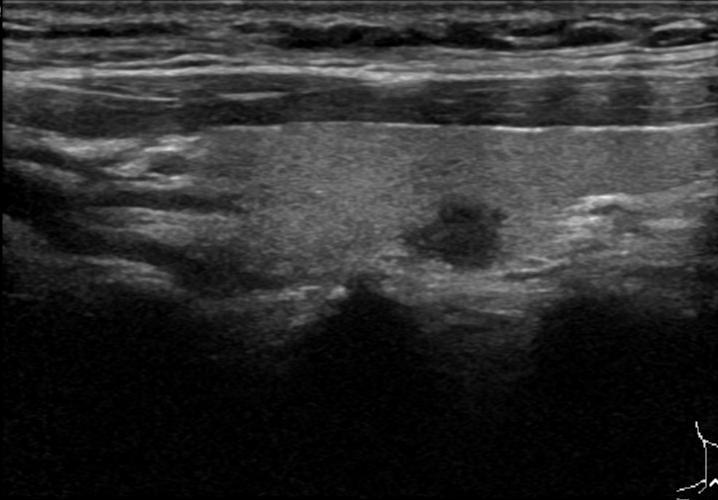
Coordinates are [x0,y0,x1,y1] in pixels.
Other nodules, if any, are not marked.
Ultrasound of the thyroid gland, two-dimensional grey-scale view.
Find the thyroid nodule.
[397,190,518,275]
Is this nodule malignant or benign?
Malignant on biopsy.